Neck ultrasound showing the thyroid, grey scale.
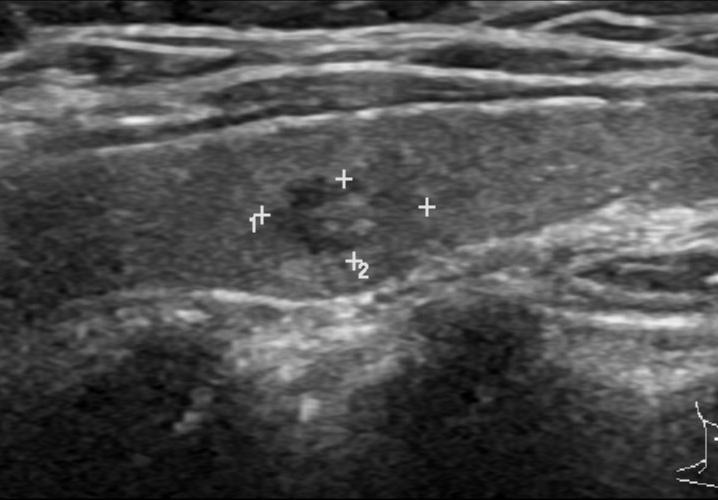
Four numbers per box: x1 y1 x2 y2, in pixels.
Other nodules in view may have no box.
Malignant nodule (biopsy-confirmed): (263 179 419 261).